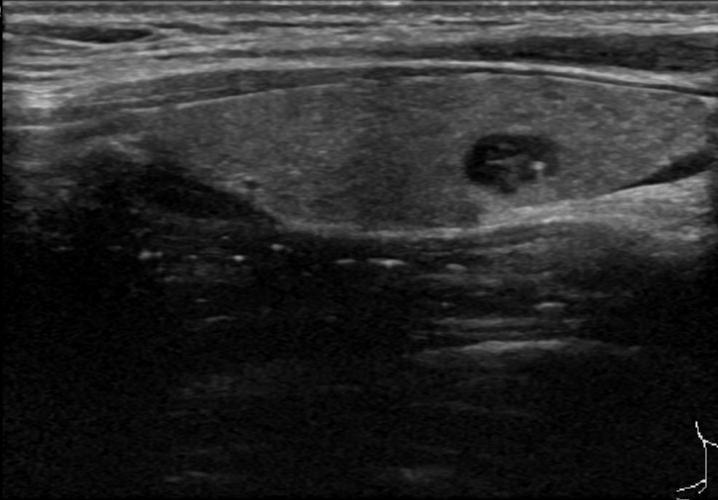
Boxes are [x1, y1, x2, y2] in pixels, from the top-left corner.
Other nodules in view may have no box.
B-mode thyroid ultrasound.
A benign thyroid nodule, confirmed by biopsy, at [456, 122, 563, 195].